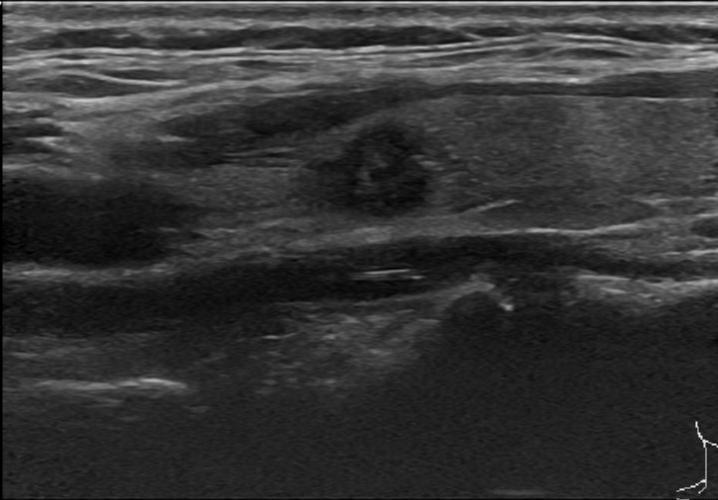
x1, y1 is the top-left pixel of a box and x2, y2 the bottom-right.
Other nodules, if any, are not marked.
Grey-scale thyroid ultrasound image.
Biopsy-proven malignant nodule at (x1=305 y1=106 x2=463 y2=230). It spans about a fifth of the image width.